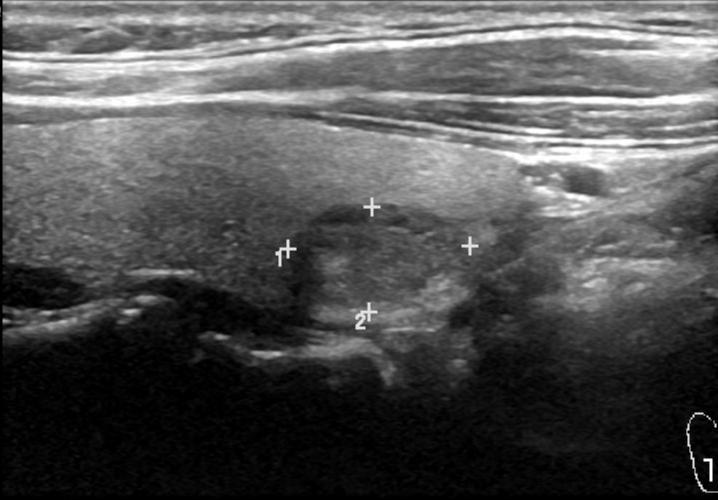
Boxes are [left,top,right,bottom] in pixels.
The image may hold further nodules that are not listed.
B-mode thyroid ultrasound.
Benign nodule (biopsy-confirmed): [284,206,469,310]. Its width is about a quarter of the image's.